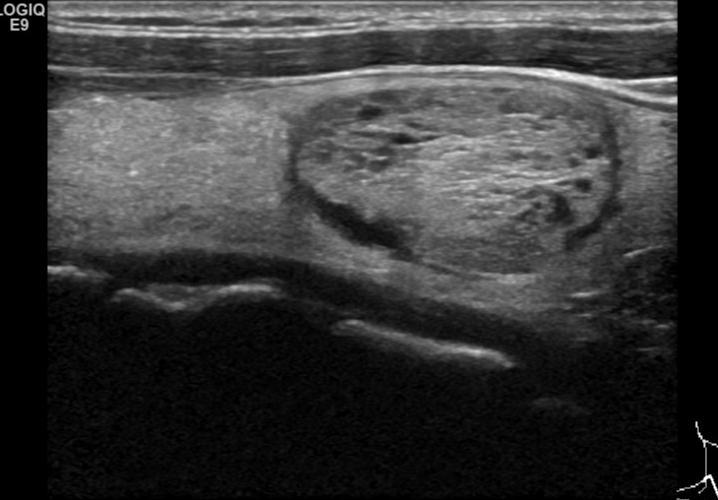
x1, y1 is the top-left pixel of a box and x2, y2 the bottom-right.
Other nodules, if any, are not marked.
Thyroid sonogram, B-mode.
At (x1=285 y1=73 x2=626 y2=276) there is a thyroid nodule that proved benign on biopsy. Its width is about half of the image's.